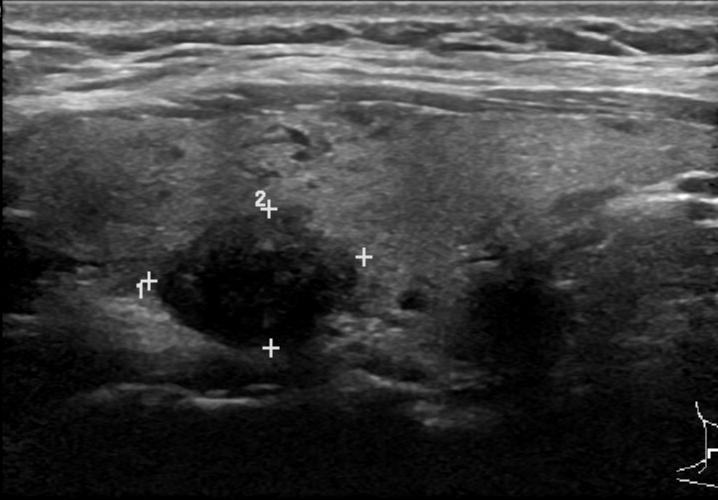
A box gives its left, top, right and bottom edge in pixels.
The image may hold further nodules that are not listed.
B-mode ultrasound of the thyroid.
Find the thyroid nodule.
[149, 204, 356, 347]
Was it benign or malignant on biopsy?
It was malignant on biopsy.